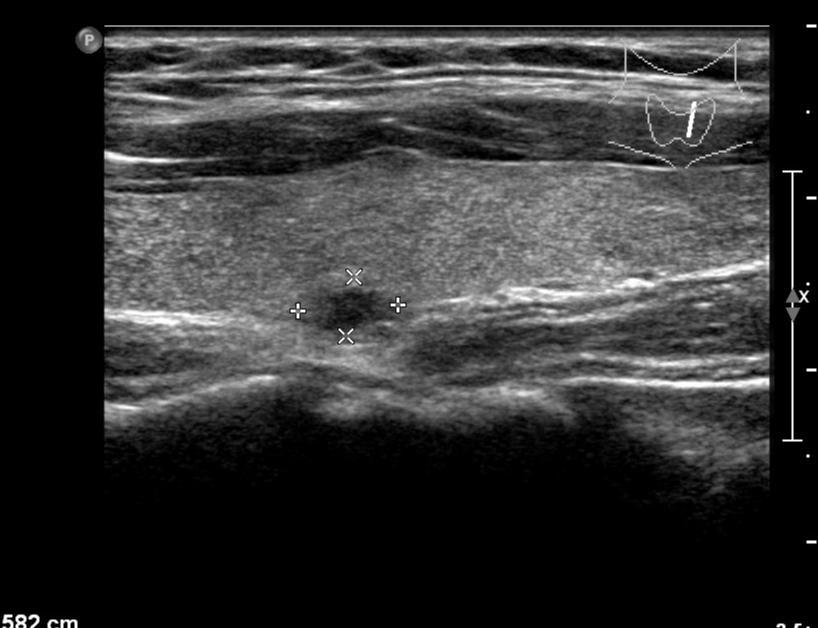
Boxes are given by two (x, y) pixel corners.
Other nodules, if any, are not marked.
B-mode thyroid ultrasound.
There is a thyroid nodule at (301, 288)-(395, 328). Biopsy result: benign.